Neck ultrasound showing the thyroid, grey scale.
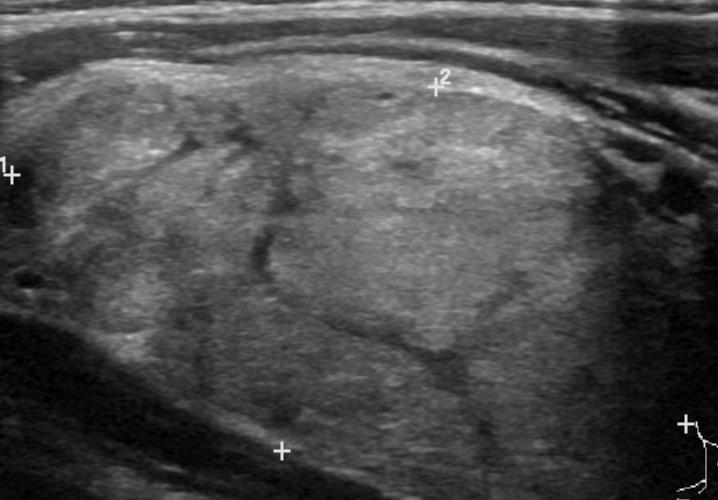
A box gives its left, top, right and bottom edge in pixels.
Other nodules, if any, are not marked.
A benign thyroid nodule, confirmed by biopsy, at [23, 66, 648, 451]. It spans more than three quarters of the image width.